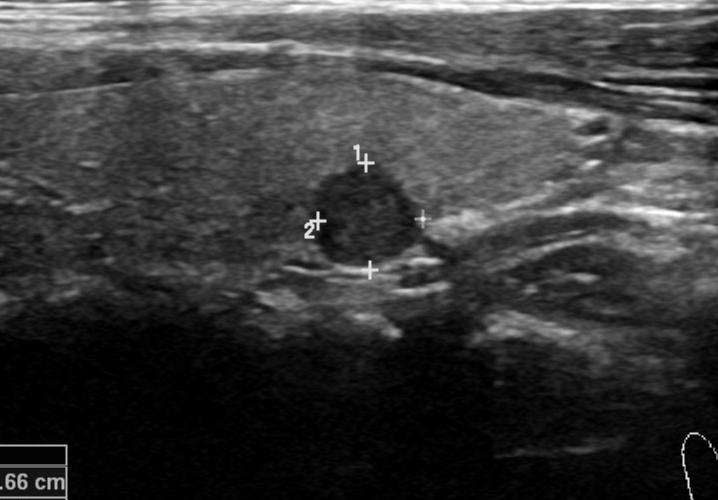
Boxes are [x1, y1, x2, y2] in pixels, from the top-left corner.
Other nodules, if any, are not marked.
Grey-scale thyroid ultrasound image.
A nodule lies at [312, 159, 421, 268]. Biopsy confirmed a malignant nodule.